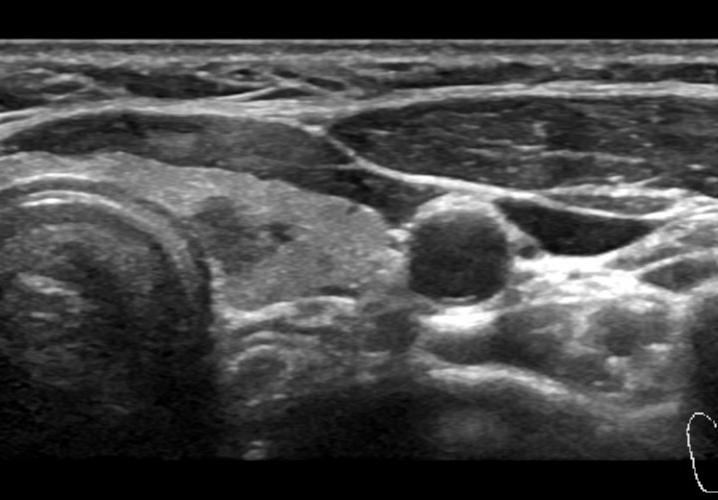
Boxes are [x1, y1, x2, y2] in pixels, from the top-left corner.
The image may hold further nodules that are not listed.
B-mode ultrasound of the thyroid.
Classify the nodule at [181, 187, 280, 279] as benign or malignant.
Biopsy showed a malignant nodule.